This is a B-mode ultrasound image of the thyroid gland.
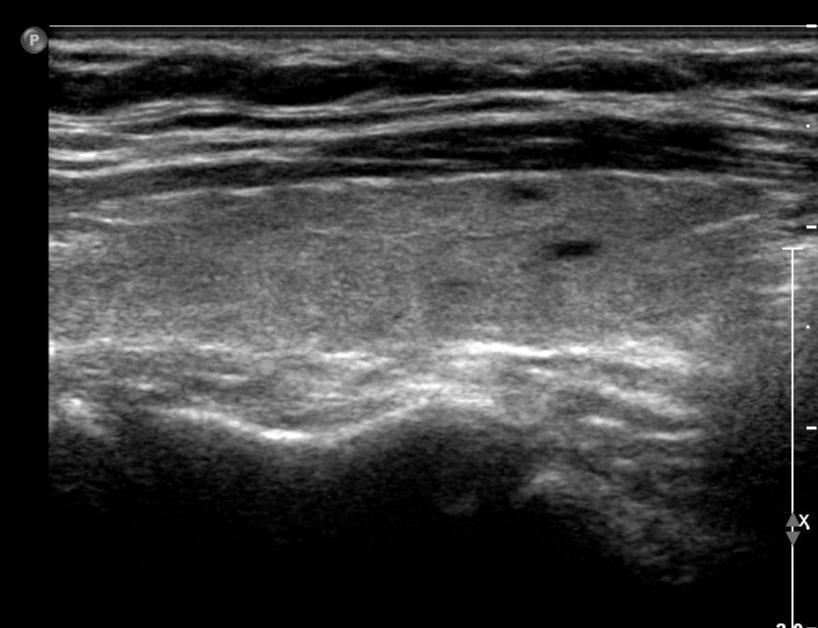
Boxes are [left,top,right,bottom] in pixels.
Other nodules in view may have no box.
A thyroid nodule is seen at [527,227,601,272]. Benign on biopsy.